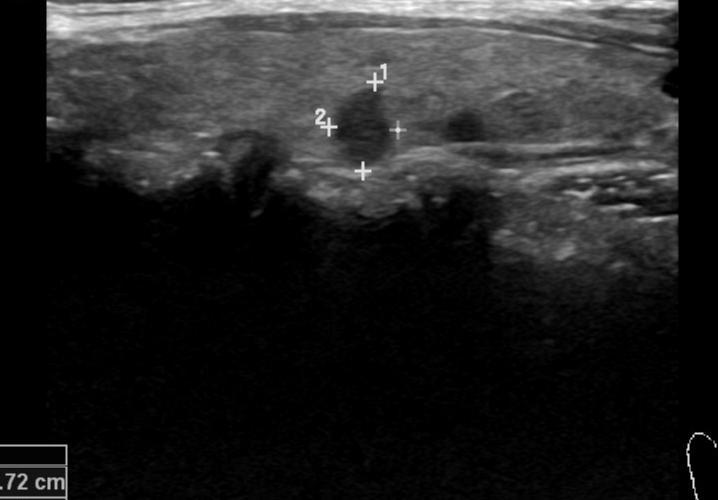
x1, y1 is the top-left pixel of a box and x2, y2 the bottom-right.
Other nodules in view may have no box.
Grey-scale thyroid ultrasound image.
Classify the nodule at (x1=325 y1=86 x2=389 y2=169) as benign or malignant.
It was malignant on biopsy.